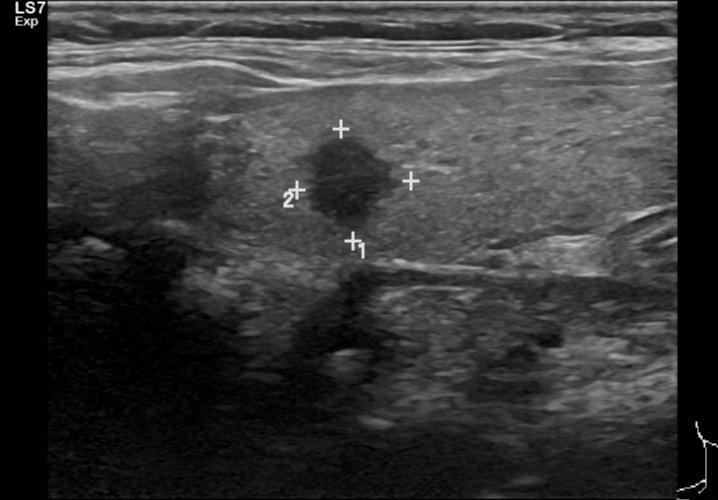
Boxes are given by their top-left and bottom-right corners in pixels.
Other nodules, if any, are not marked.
This is a B-mode ultrasound image of the thyroid gland.
At (301,135) to (401,227) there is a thyroid nodule that proved malignant on biopsy.